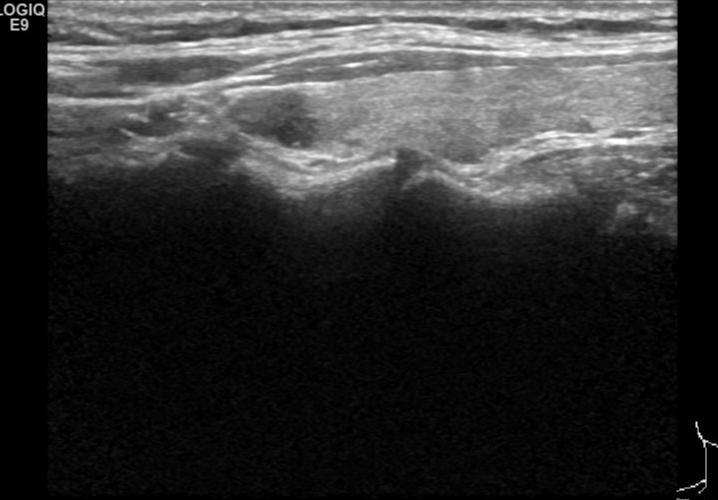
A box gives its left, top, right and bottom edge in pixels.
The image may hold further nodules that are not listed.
Thyroid sonogram, B-mode.
A thyroid nodule occupies [222, 73, 317, 160]. Malignant on biopsy.